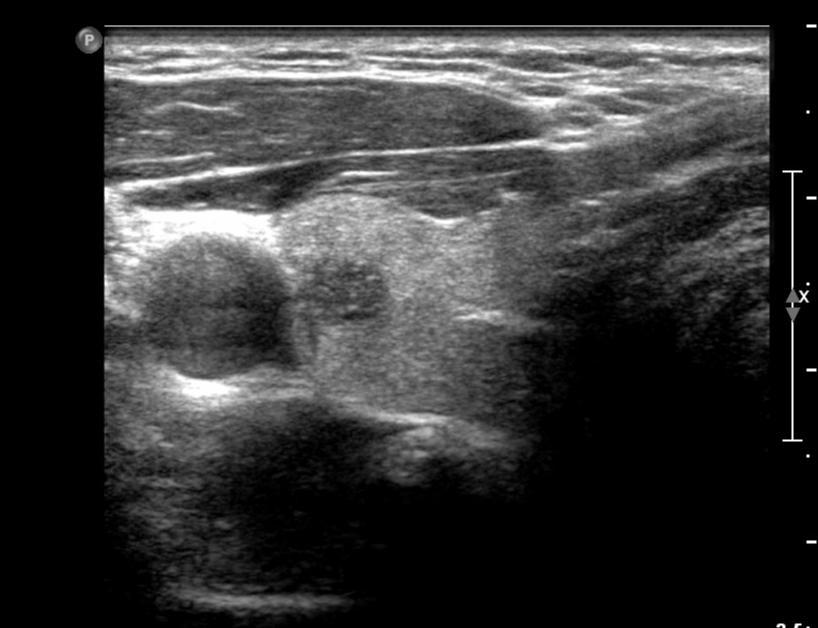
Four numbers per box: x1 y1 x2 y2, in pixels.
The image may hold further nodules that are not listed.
Neck ultrasound showing the thyroid, grey scale.
At (284 240 392 336) there is a thyroid nodule that proved malignant on biopsy. It spans about an eighth of the image width.